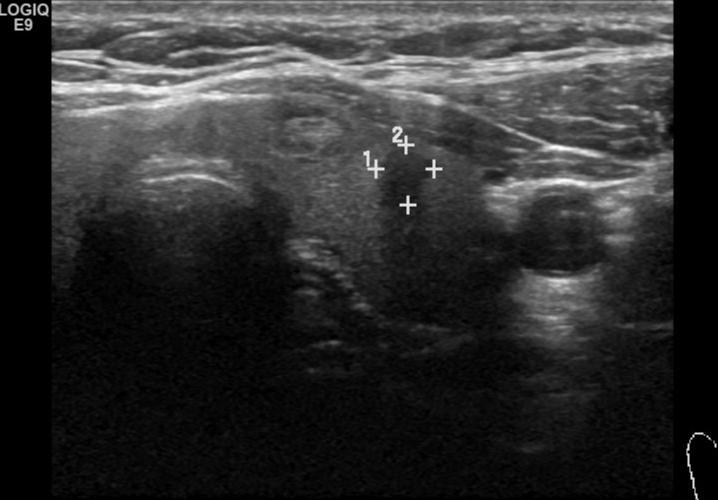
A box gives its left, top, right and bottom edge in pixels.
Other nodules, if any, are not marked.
Still image from a thyroid ultrasound examination.
FINDINGS
There is a thyroid nodule at [377, 144, 428, 199].
BIOPSY
Malignant nodule.